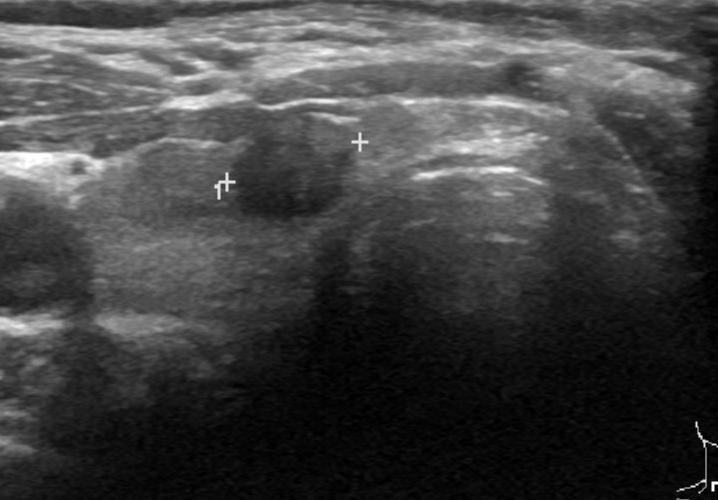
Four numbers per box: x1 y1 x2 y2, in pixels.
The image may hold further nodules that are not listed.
B-mode ultrasound of the thyroid.
Finding: A nodule lies at (232 116 353 226).
Outcome: Malignant.